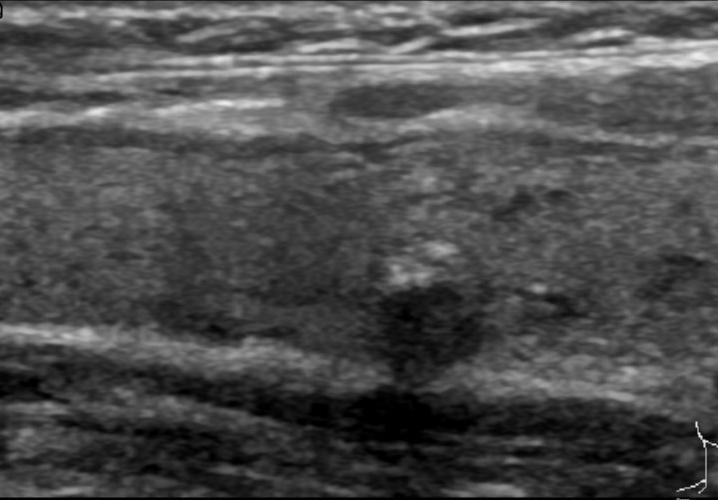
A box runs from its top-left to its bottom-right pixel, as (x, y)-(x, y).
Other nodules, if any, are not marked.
This is a B-mode ultrasound image of the thyroid gland.
biopsy: malignant
nodule box: (366, 215)-(494, 369)